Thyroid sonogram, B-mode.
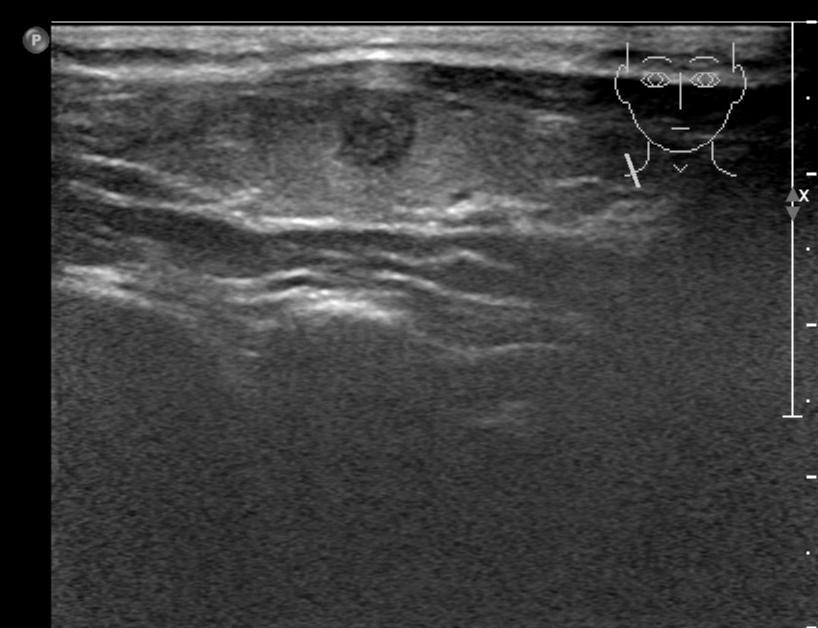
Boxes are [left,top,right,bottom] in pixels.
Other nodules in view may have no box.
FINDINGS
There is a thyroid nodule at [317,82,422,179].
BIOPSY
Malignant.